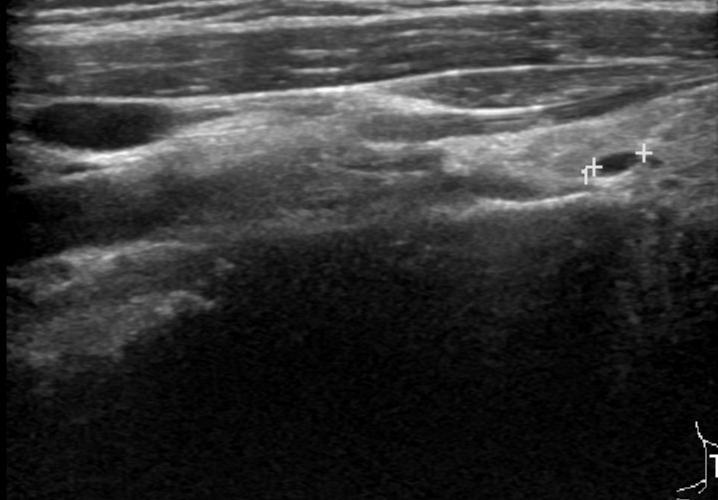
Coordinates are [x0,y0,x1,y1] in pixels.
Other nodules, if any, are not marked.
This is a B-mode ultrasound image of the thyroid gland.
FINDINGS
Thyroid nodule at [594,143,645,186]. It spans less than a tenth of the image width.
BIOPSY
Benign nodule.